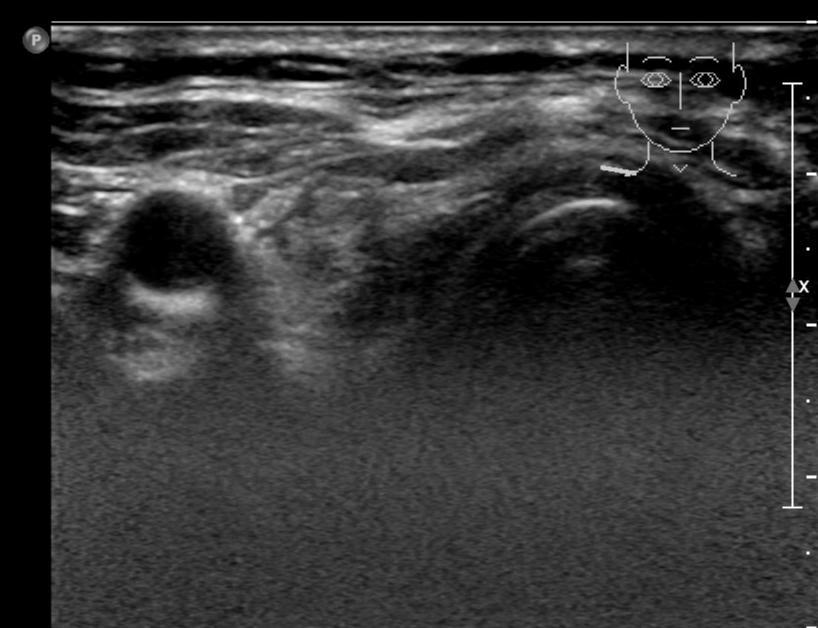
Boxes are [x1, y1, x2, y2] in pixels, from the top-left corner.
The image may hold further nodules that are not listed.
This is a B-mode ultrasound image of the thyroid gland.
Biopsy-proven malignant nodule at [269, 169, 391, 281].